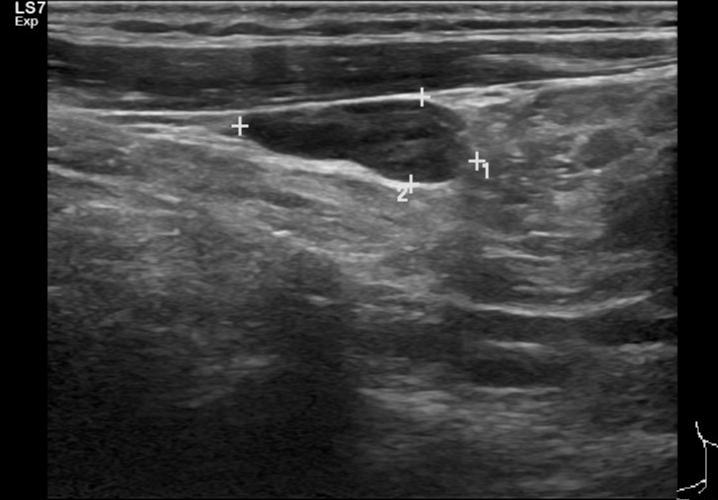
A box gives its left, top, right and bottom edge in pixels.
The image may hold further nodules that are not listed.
Ultrasound of the thyroid gland, two-dimensional grey-scale view.
{"nodules": [{"box": [237, 100, 472, 189]}], "biopsy": "benign"}